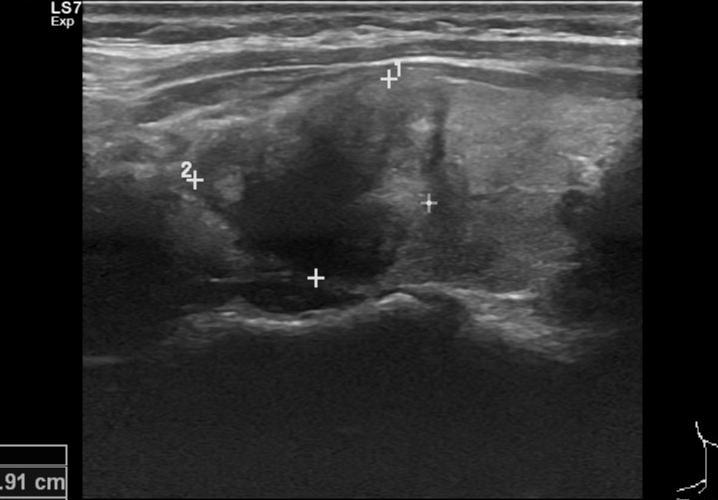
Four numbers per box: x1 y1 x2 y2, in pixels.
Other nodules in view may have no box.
Grey-scale thyroid ultrasound image.
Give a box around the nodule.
The nodule is at (198 69 423 281).
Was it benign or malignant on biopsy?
Biopsy showed a malignant nodule.